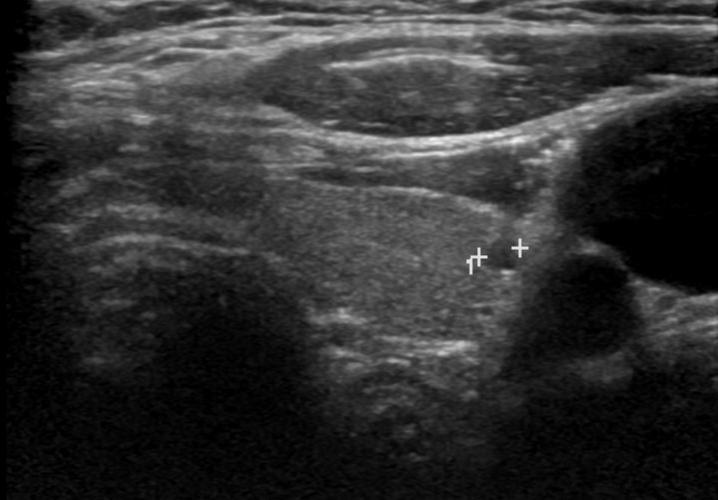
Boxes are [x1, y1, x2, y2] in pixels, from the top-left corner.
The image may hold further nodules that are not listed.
Neck ultrasound showing the thyroid, grey scale.
Biopsy result: benign
Nodule: [484, 235, 517, 275]